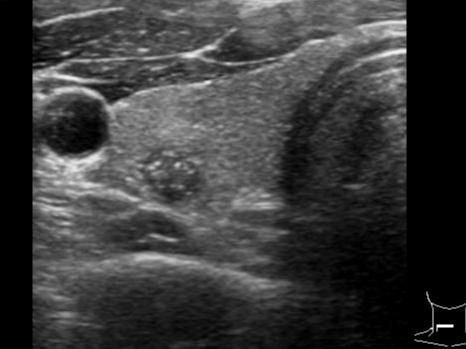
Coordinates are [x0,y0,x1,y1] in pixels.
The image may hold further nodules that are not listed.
Thyroid sonogram, B-mode.
Location: [136,140,206,199]
Pathology: malignant